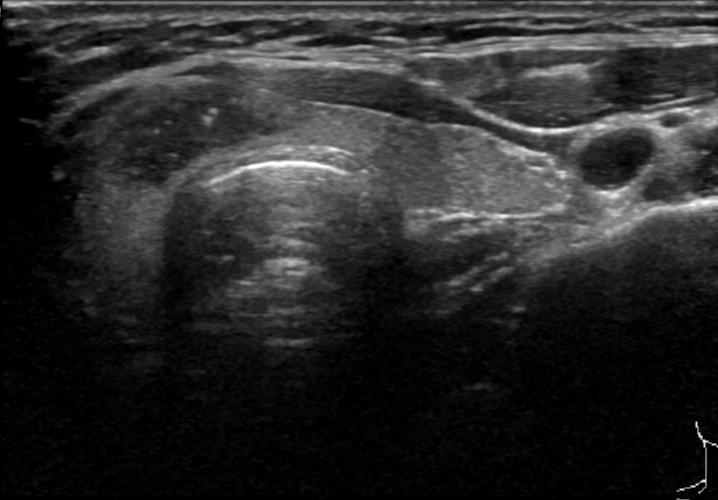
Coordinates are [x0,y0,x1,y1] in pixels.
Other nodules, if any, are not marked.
B-mode thyroid ultrasound.
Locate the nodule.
[52,71,283,195]
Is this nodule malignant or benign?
It was malignant on biopsy.